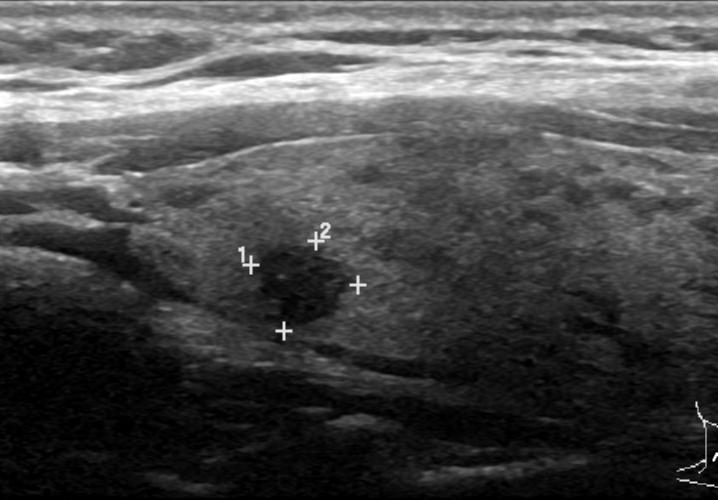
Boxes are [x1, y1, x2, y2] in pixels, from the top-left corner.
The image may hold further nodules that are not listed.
Neck ultrasound showing the thyroid, grey scale.
{"nodules": [{"box": [248, 233, 346, 324]}], "biopsy": "malignant"}